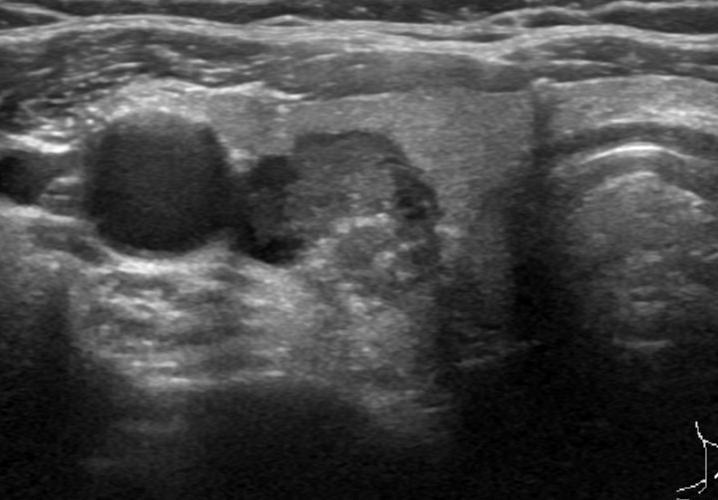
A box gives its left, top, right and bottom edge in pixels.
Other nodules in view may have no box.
Neck ultrasound showing the thyroid, grey scale.
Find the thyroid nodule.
[227, 113, 448, 306]
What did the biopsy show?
Biopsy showed a malignant nodule.